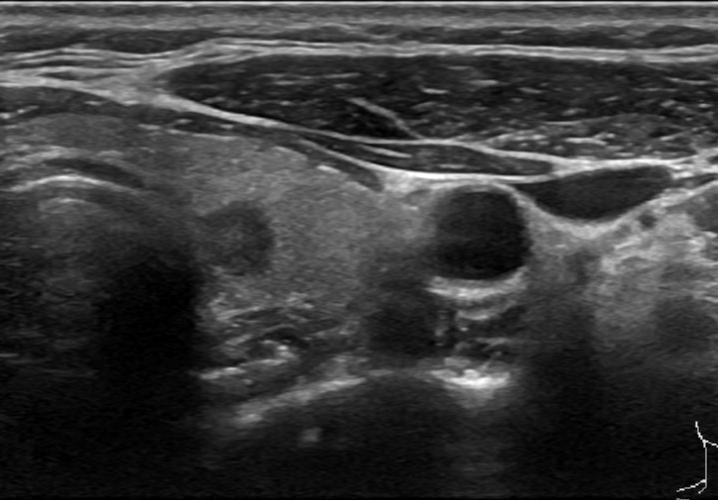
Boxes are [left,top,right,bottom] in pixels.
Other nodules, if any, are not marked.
Grey-scale thyroid ultrasound image.
A thyroid nodule is seen at [196,189,281,277]. It spans about an eighth of the image width. Biopsy showed it to be malignant.